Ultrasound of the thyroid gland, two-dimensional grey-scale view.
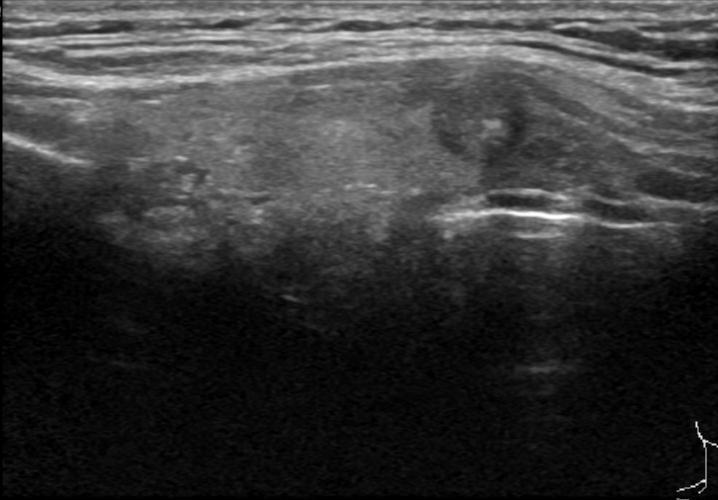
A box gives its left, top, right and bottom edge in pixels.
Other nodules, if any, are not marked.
Nodule: [428, 55, 535, 178]
Biopsy result: malignant